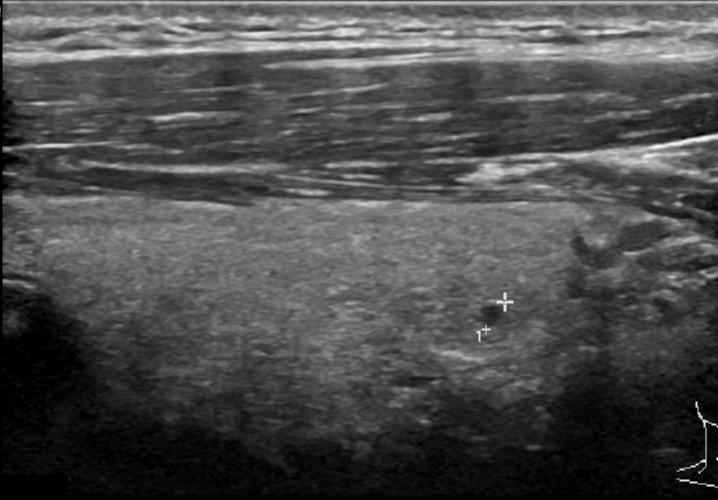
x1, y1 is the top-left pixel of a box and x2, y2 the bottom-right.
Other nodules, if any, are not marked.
B-mode thyroid ultrasound.
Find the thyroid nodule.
At (x1=478 y1=299 x2=510 y2=329).
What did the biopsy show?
Benign.